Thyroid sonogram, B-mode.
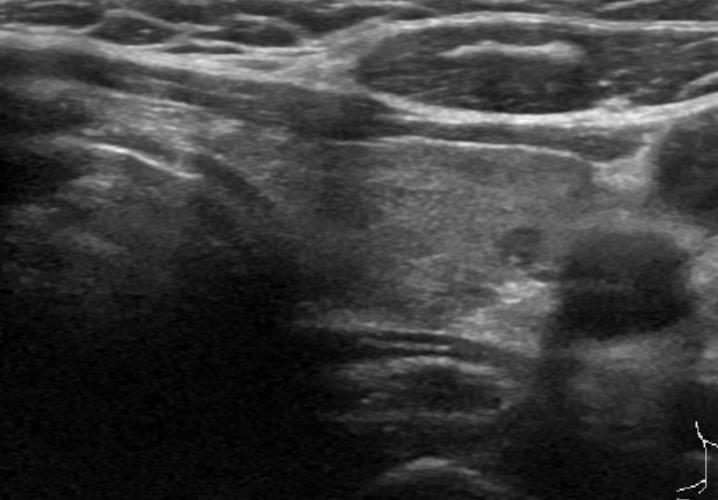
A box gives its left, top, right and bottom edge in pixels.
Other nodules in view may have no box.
{"nodules": [{"box": [486, 215, 551, 272]}], "biopsy": "benign"}